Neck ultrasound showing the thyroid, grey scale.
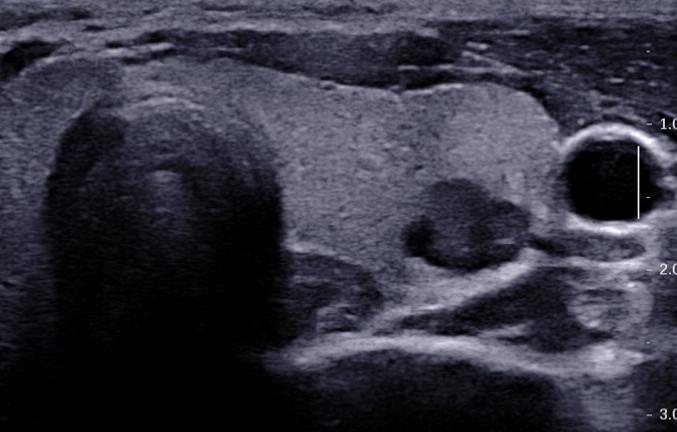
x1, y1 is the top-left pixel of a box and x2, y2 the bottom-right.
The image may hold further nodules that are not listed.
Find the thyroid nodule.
(x1=382 y1=170 x2=543 y2=287)
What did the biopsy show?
Biopsy showed a malignant nodule.